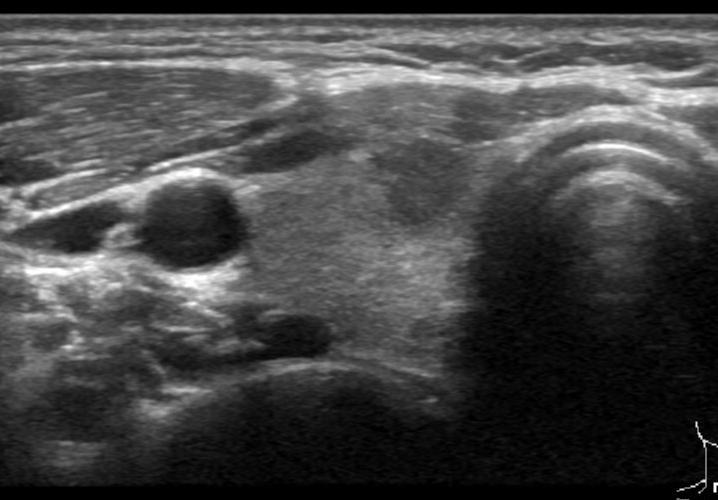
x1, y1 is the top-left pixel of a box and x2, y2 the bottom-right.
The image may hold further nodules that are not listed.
Still image from a thyroid ultrasound examination.
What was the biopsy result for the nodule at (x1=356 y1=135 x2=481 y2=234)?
It was malignant on biopsy.